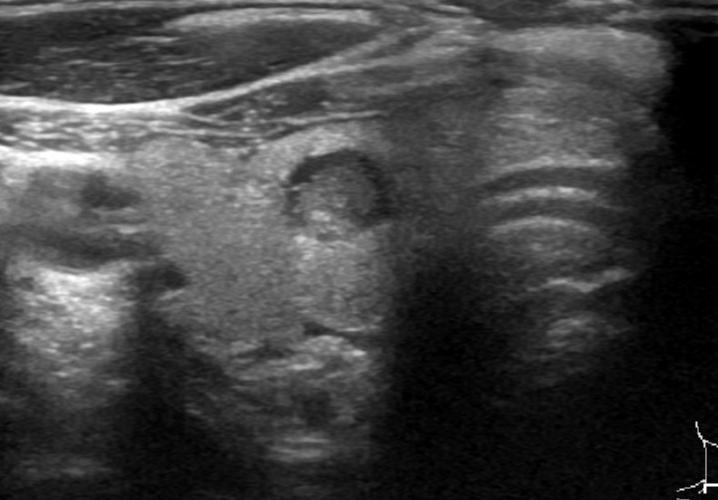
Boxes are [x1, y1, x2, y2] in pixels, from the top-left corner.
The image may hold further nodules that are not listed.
Ultrasound of the thyroid gland, two-dimensional grey-scale view.
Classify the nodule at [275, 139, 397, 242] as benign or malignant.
Malignant.